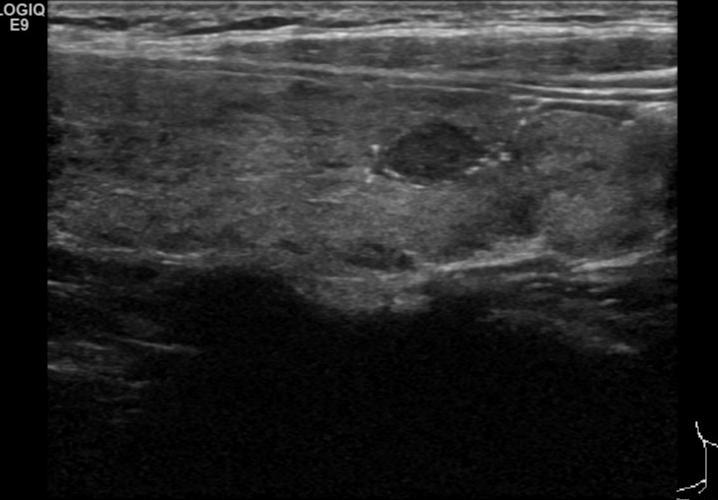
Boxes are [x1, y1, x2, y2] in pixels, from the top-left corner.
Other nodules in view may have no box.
Ultrasound of the thyroid gland, two-dimensional grey-scale view.
nodule box: [362, 106, 496, 194]
biopsy: malignant